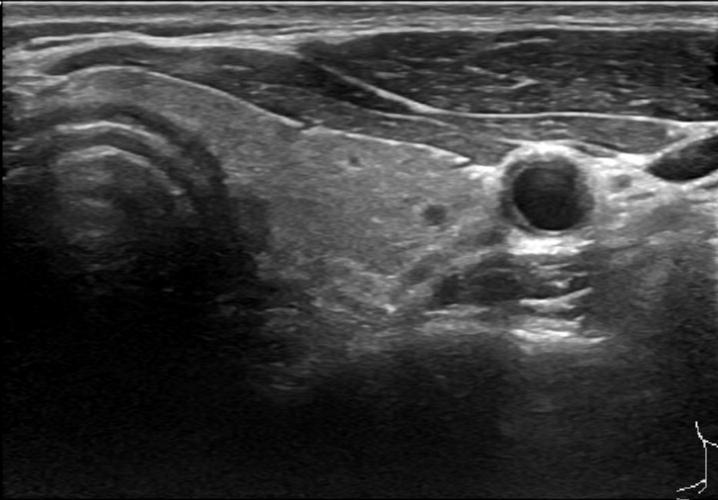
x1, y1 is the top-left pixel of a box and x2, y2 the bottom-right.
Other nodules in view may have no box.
Grey-scale thyroid ultrasound image.
There is a thyroid nodule at (x1=406 y1=194 x2=454 y2=232). Biopsy result: benign.